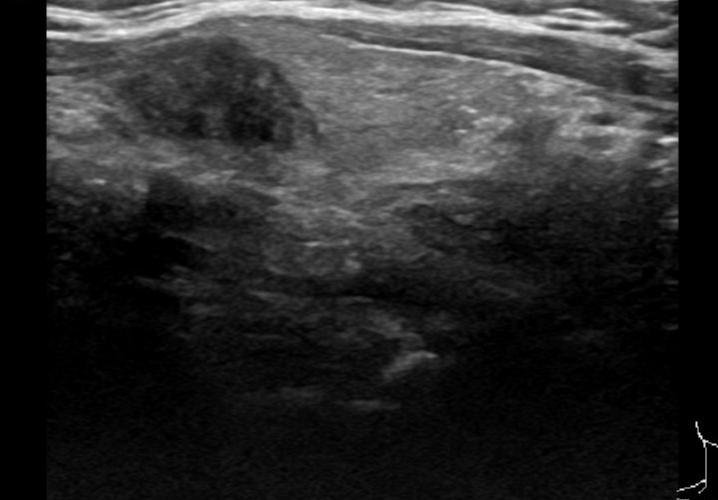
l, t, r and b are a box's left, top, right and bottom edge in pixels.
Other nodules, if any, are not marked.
Neck ultrasound showing the thyroid, grey scale.
At (l=104, t=30, r=340, b=168) there is a thyroid nodule that proved malignant on biopsy.